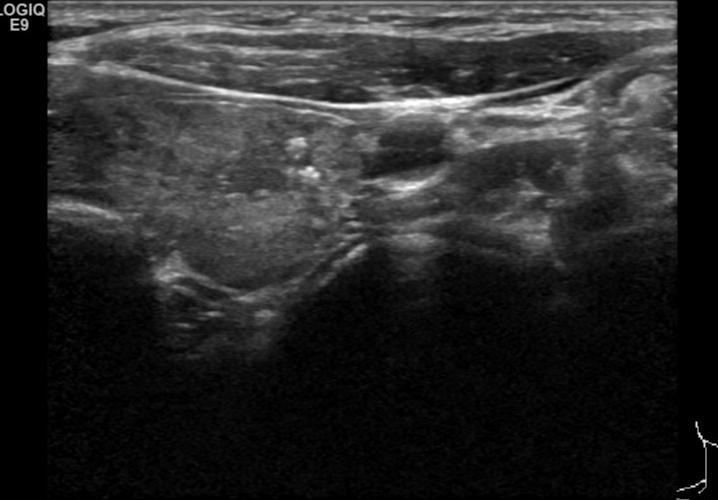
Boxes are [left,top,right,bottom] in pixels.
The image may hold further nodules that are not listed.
This is a B-mode ultrasound image of the thyroid gland.
The nodule is at [207,125,329,200]. Biopsy result: malignant.